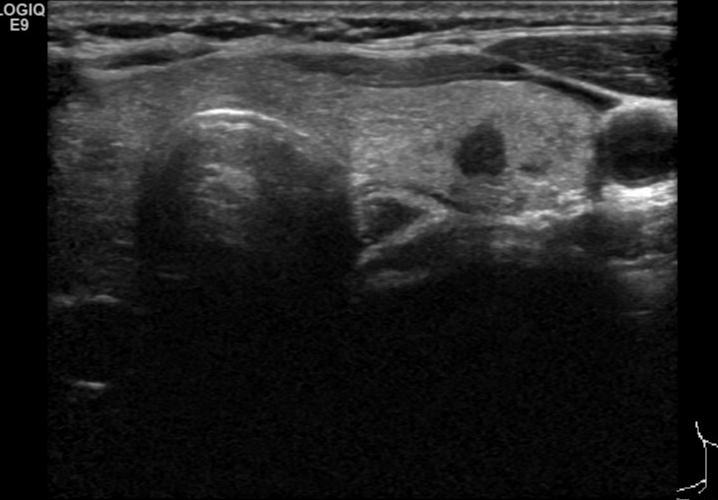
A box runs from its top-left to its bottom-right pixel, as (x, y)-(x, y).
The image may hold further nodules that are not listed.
Thyroid sonogram, B-mode.
Location: (446, 115)-(520, 189)
Pathology: benign